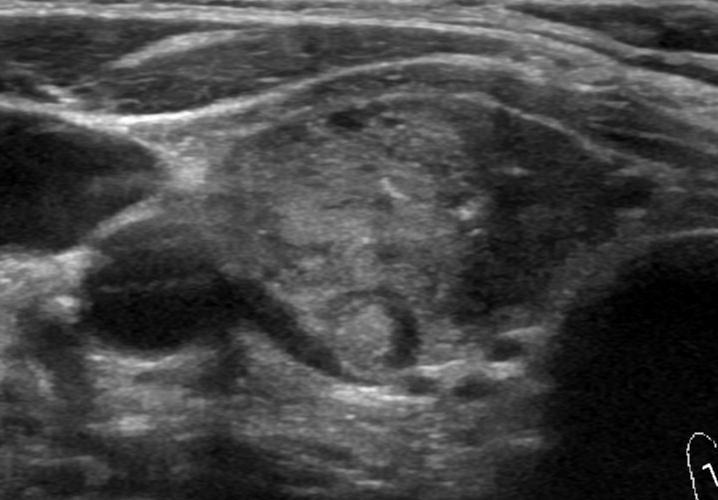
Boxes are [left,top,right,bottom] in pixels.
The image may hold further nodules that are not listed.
Grey-scale thyroid ultrasound image.
Finding: There is a thyroid nodule at [203,80,614,384].
Outcome: Benign nodule.